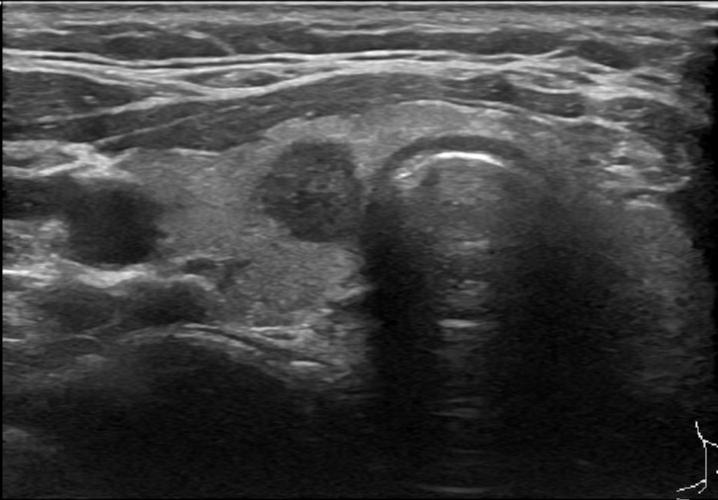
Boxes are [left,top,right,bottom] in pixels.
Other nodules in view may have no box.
B-mode thyroid ultrasound.
Ultrasound: A nodule lies at [256,127,366,250].
Biopsy: Malignant nodule.